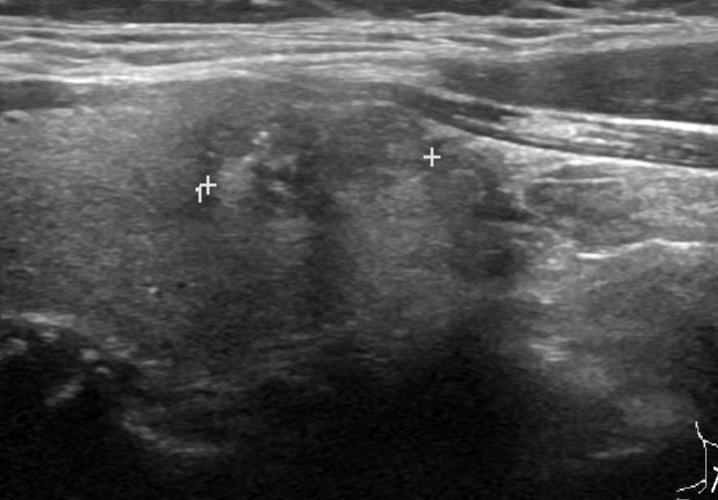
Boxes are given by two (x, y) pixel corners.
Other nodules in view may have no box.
Thyroid sonogram, B-mode.
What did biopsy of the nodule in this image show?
It was malignant on biopsy.
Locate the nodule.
The nodule is at (206, 97)-(427, 227).